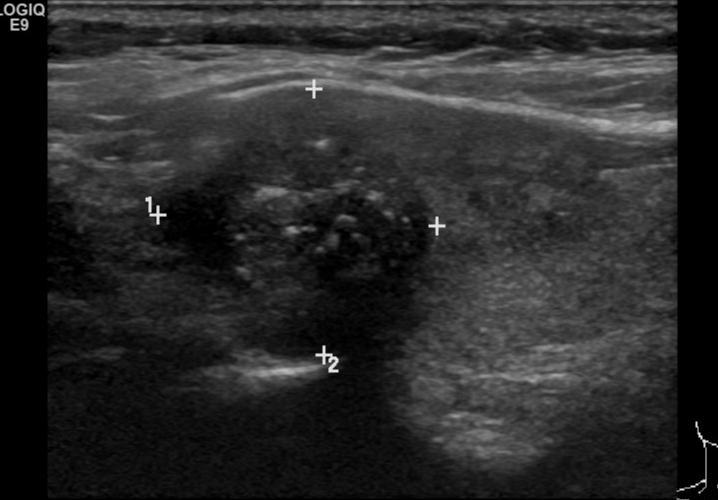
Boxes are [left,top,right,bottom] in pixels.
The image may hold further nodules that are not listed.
Neck ultrasound showing the thyroid, grey scale.
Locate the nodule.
[172,109,424,341]
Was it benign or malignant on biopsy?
Malignant on biopsy.